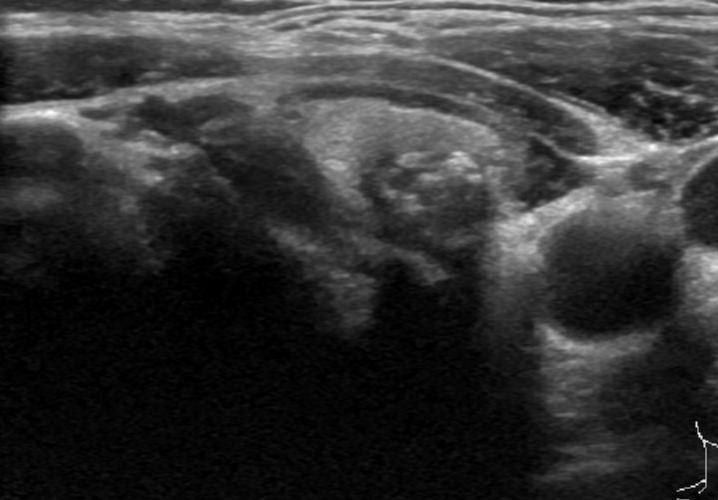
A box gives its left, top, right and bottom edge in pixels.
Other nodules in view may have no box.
Grey-scale thyroid ultrasound image.
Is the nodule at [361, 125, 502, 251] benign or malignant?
Biopsy showed a malignant nodule.